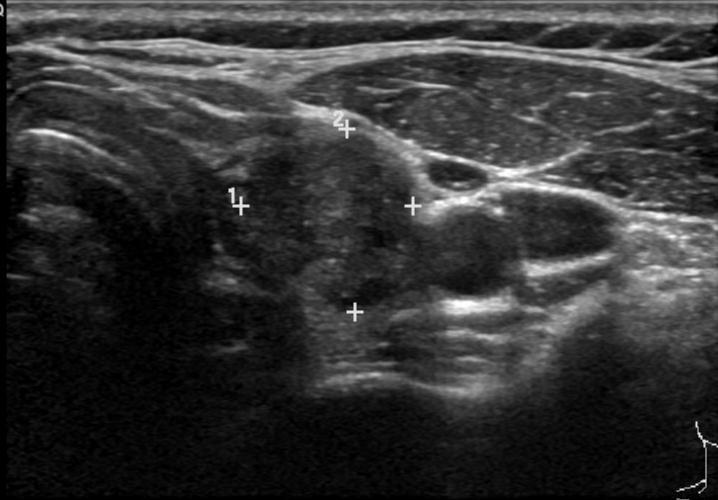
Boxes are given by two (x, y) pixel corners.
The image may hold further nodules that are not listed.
Ultrasound of the thyroid gland, two-dimensional grey-scale view.
Ultrasound: A thyroid nodule occupies (241, 129)-(412, 311).
Biopsy: Malignant nodule.